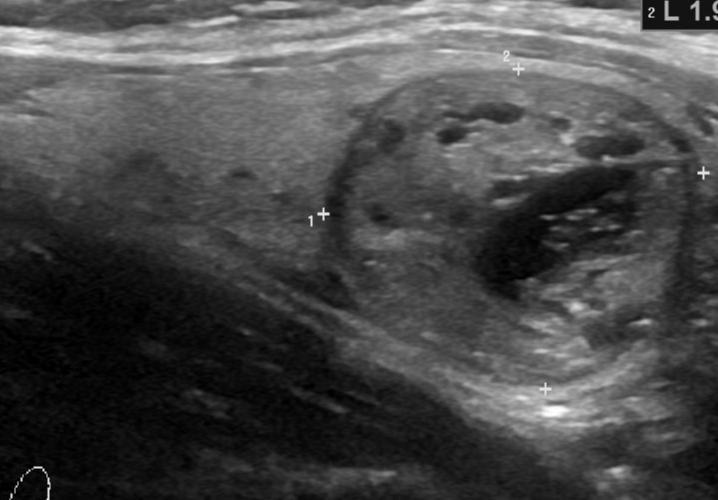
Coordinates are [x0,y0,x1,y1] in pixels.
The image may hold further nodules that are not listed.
Thyroid sonogram, B-mode.
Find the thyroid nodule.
At [322,52,701,393].
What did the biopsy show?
It was benign on biopsy.